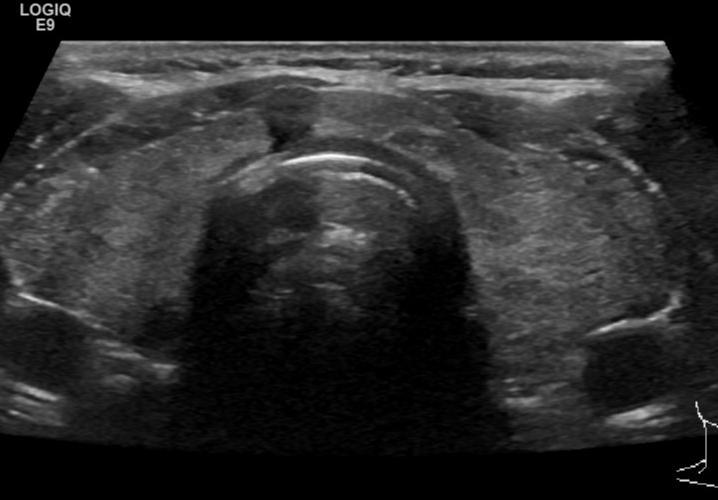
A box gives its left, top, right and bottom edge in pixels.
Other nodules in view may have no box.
B-mode thyroid ultrasound.
Finding: The nodule is at [250, 78, 330, 154]. Its width is about a tenth of the image's.
Outcome: Malignant nodule.